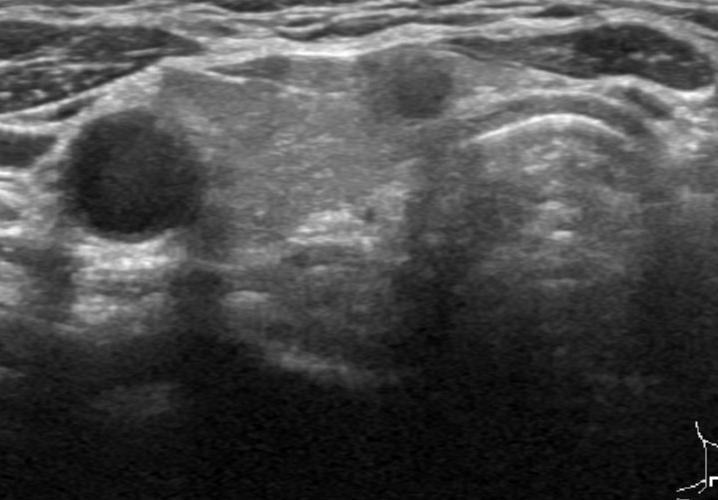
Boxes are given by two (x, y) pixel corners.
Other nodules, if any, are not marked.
This is a B-mode ultrasound image of the thyroid gland.
FINDINGS
A thyroid nodule is seen at (354, 43)-(457, 126).
BIOPSY
Malignant.